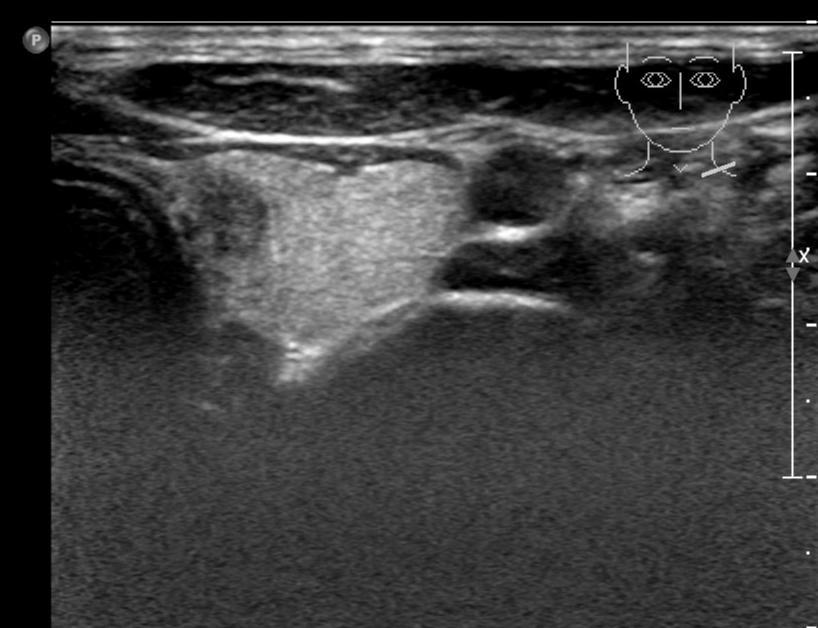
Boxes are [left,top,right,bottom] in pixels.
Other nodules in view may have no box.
Ultrasound of the thyroid gland, two-dimensional grey-scale view.
A thyroid nodule is seen at [192,160,277,272]. Biopsy result: malignant.